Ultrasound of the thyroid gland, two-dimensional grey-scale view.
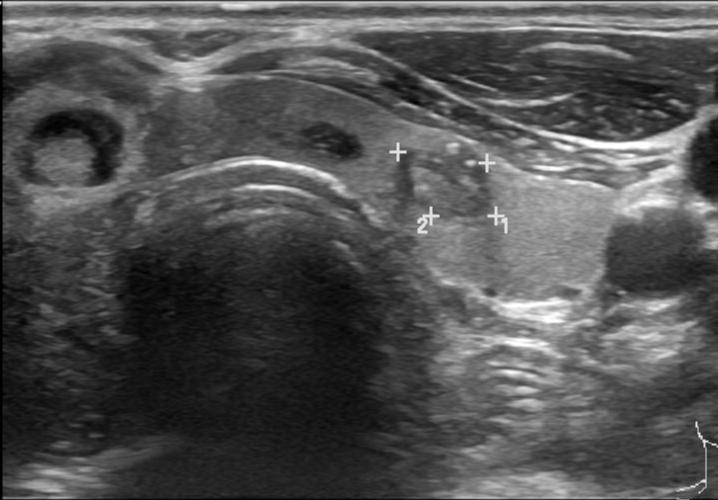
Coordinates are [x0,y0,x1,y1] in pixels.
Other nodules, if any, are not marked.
There is a thyroid nodule at [402,143,493,216]. Malignant on biopsy.